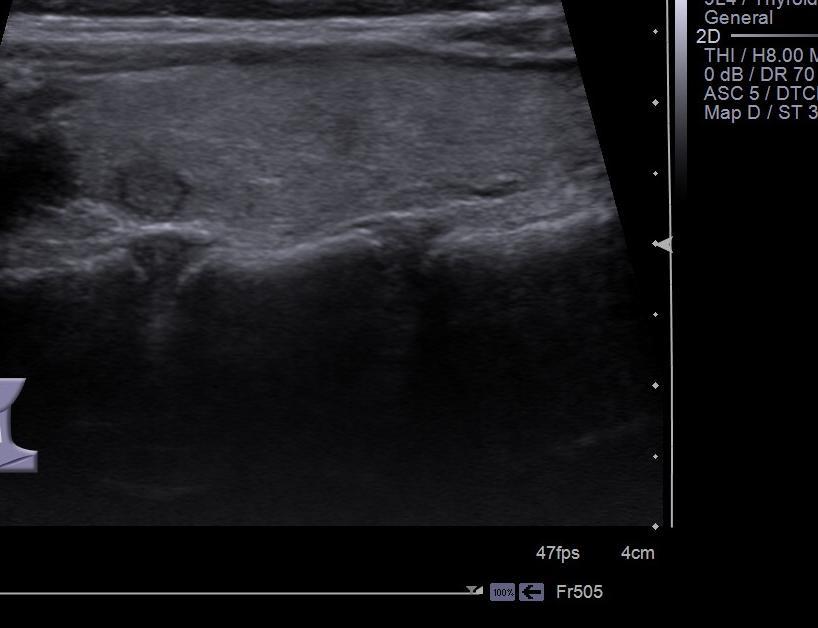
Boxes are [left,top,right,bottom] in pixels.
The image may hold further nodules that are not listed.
Thyroid sonogram, B-mode.
{"nodules": [{"box": [108,159,202,234]}], "biopsy": "benign"}